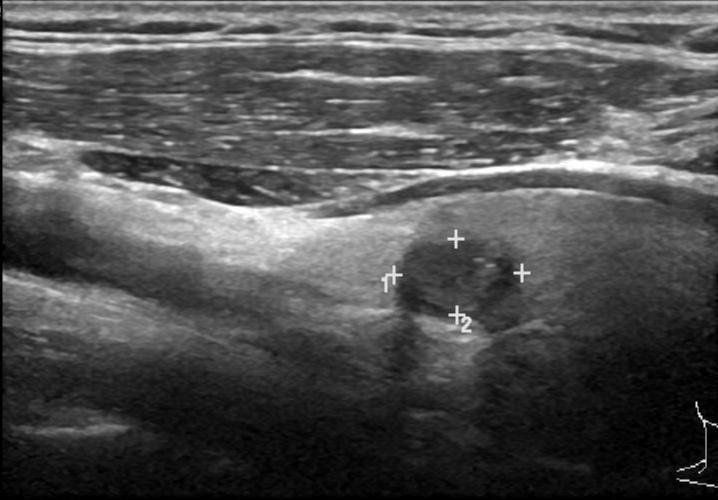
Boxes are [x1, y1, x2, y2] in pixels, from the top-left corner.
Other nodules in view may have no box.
Still image from a thyroid ultrasound examination.
At [394, 229, 522, 319] there is a thyroid nodule that proved malignant on biopsy.